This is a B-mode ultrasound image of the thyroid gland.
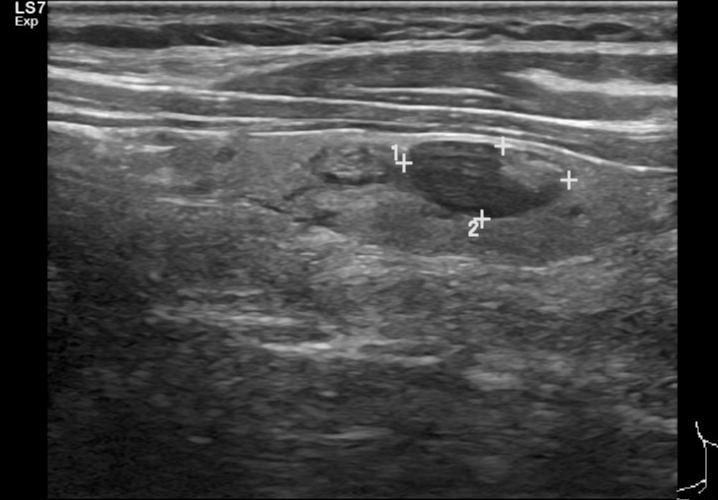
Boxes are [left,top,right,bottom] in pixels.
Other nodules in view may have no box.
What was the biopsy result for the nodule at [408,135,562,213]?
Benign on biopsy.